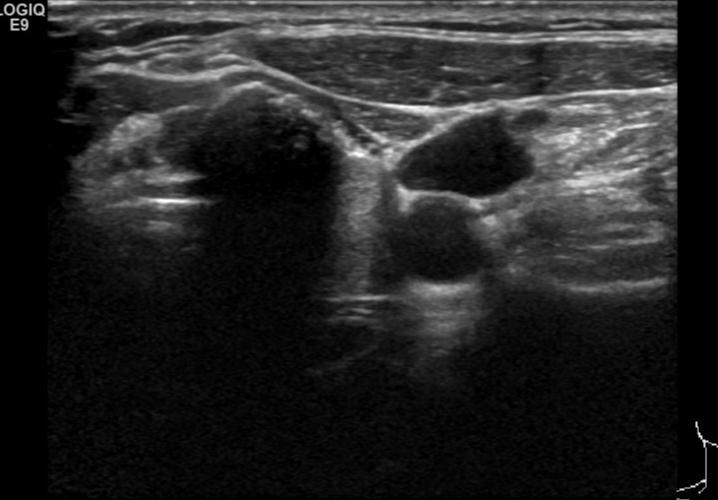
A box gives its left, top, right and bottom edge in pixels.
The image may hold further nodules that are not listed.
Grey-scale thyroid ultrasound image.
A malignant thyroid nodule, confirmed by biopsy, at [157, 85, 349, 223]. It spans about a quarter of the image width.